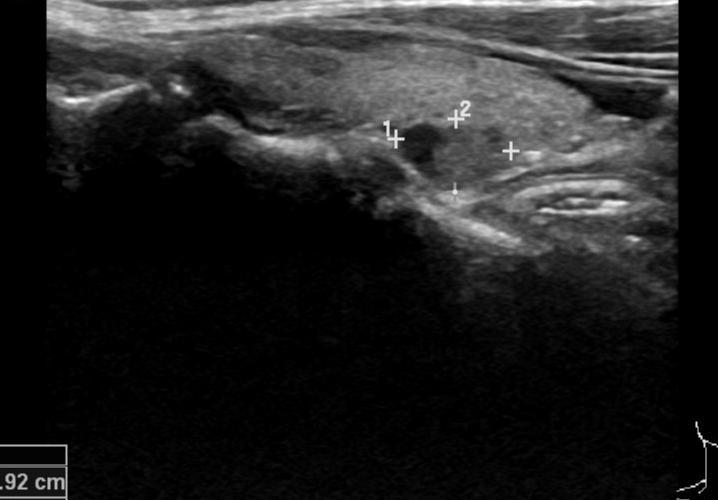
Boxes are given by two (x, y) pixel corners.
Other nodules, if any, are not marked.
This is a B-mode ultrasound image of the thyroid gland.
A thyroid nodule occupies (397, 117)-(514, 189). Biopsy result: benign.